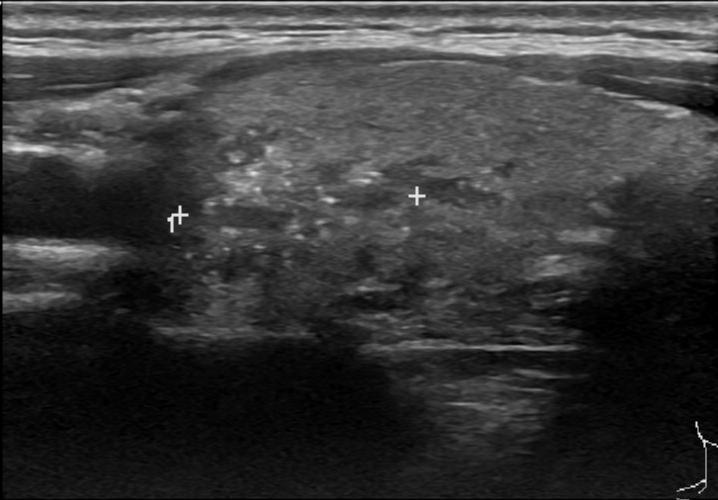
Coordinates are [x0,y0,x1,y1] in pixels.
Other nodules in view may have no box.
Ultrasound of the thyroid gland, two-dimensional grey-scale view.
{"nodules": [{"box": [177,123,413,272]}], "biopsy": "malignant"}